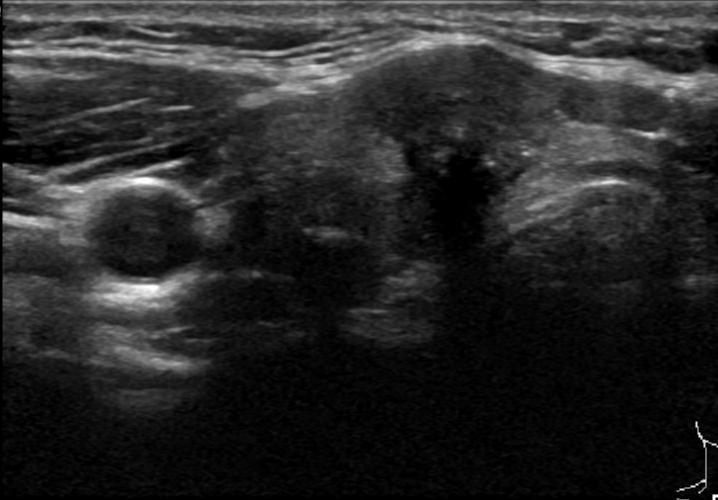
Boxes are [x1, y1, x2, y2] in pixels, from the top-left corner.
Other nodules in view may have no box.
This is a B-mode ultrasound image of the thyroid gland.
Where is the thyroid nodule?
[345, 34, 562, 235]
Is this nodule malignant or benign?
Biopsy showed a malignant nodule.